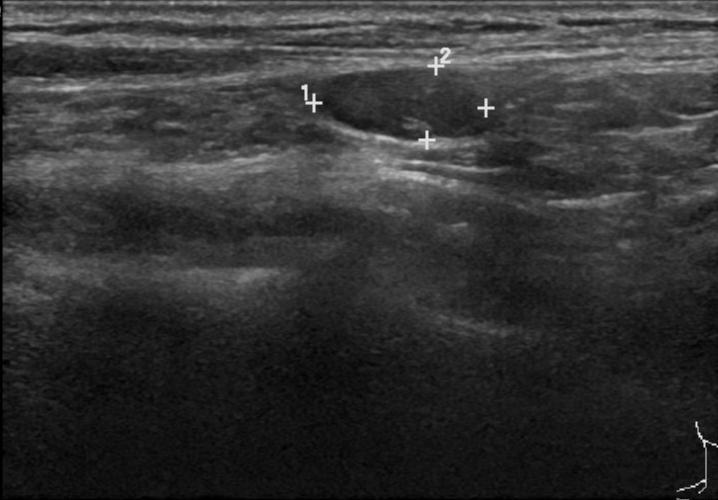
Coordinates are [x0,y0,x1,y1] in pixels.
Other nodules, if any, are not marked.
Ultrasound of the thyroid gland, two-dimensional grey-scale view.
A thyroid nodule is seen at [316,61,490,143]. The biopsy-confirmed diagnosis is benign.